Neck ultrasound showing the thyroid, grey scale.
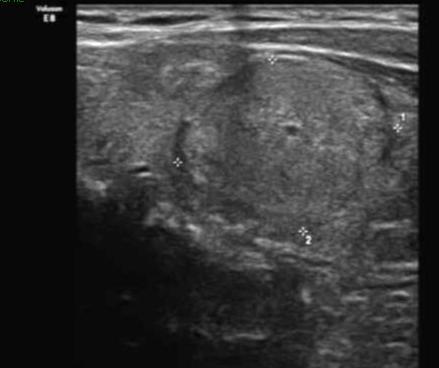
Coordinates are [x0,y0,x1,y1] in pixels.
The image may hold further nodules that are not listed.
{"nodules": [{"box": [177,50,400,221]}], "biopsy": "benign"}